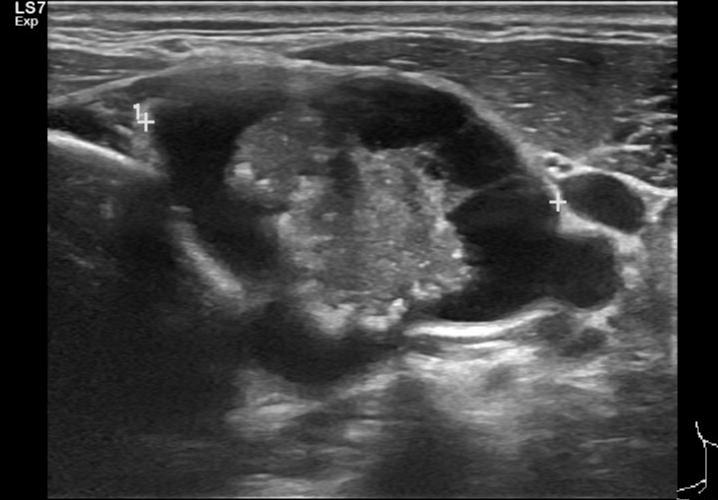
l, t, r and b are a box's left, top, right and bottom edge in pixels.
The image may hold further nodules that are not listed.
Neck ultrasound showing the thyroid, grey scale.
A thyroid nodule is seen at (l=152, t=63, r=561, b=353). Its width is about three fifths of the image's. The biopsy-confirmed diagnosis is malignant.